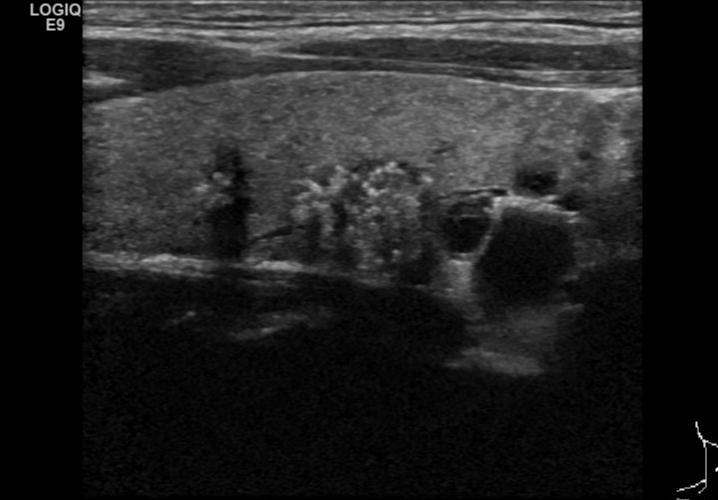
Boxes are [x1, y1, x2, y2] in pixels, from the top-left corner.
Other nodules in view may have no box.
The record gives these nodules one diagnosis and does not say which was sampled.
B-mode thyroid ultrasound.
Two nodules are marked, from left to right: [185, 146, 239, 237]; [283, 158, 444, 281]. Recorded diagnosis for the nodules together: malignant.